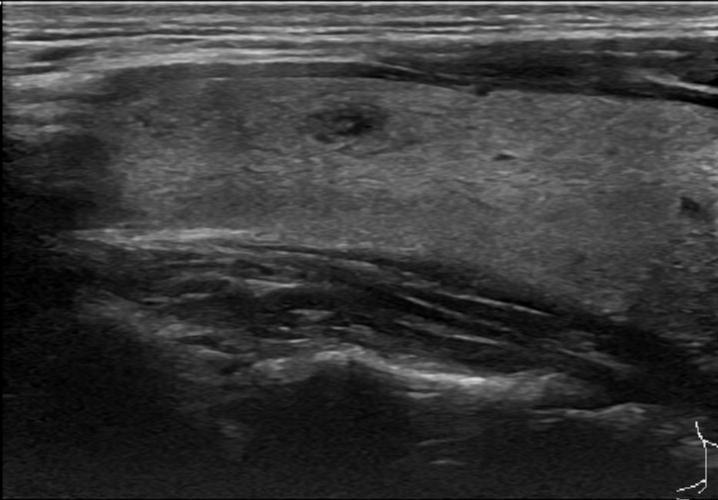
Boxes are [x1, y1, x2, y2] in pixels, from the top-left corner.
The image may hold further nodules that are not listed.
Grey-scale thyroid ultrasound image.
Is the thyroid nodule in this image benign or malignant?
Benign.
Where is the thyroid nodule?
At [296, 97, 400, 147].